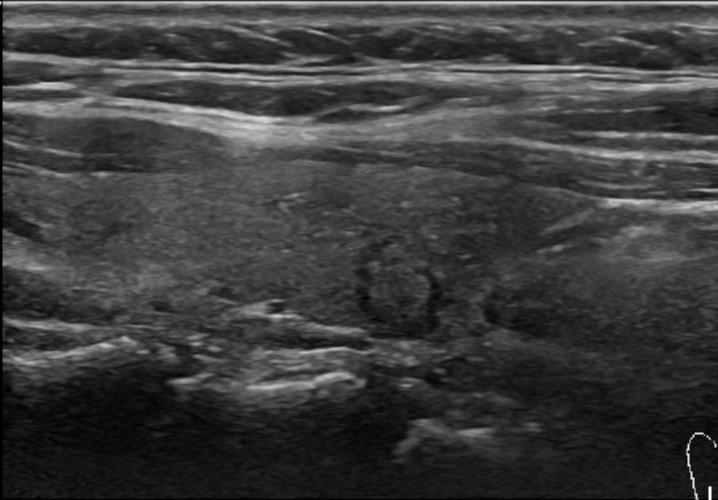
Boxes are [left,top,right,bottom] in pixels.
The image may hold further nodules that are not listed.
Neck ultrasound showing the thyroid, grey scale.
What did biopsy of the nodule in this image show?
Malignant on biopsy.
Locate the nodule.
[348,223,448,345]